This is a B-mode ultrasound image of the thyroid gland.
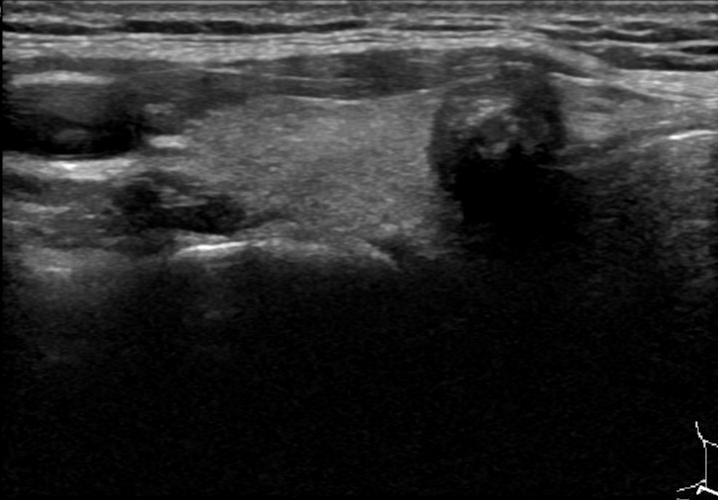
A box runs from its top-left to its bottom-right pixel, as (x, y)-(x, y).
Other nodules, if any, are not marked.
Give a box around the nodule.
At (425, 71)-(575, 200).
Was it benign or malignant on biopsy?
Biopsy showed a malignant nodule.